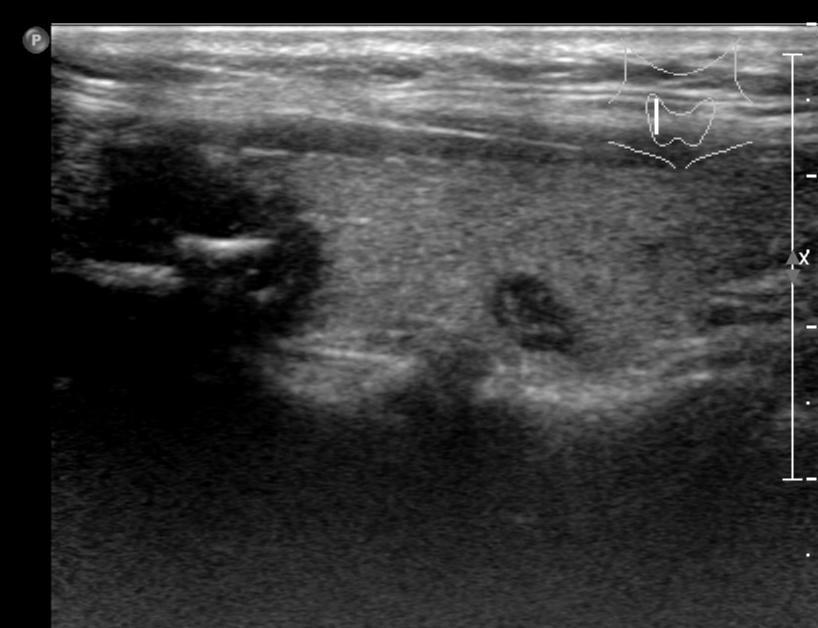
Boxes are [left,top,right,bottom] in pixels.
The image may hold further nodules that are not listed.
Still image from a thyroid ultrasound examination.
{"nodules": [{"box": [476,262,583,372]}], "biopsy": "malignant"}